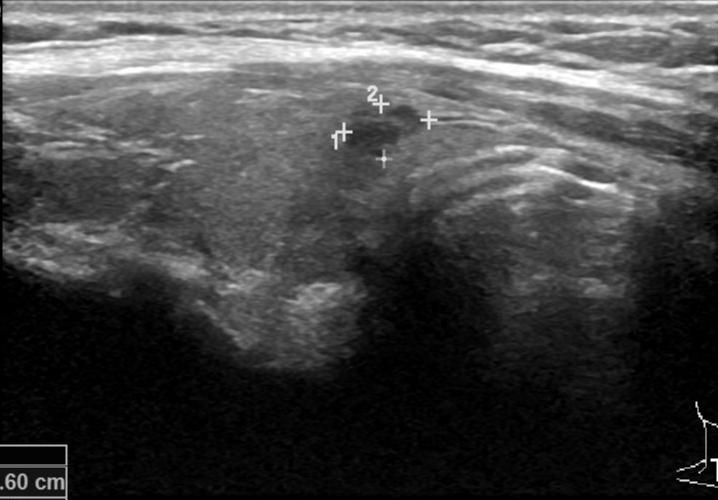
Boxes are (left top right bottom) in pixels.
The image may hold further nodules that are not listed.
Thyroid sonogram, B-mode.
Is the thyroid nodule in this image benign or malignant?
Benign on biopsy.
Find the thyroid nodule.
At (347 103 421 151).